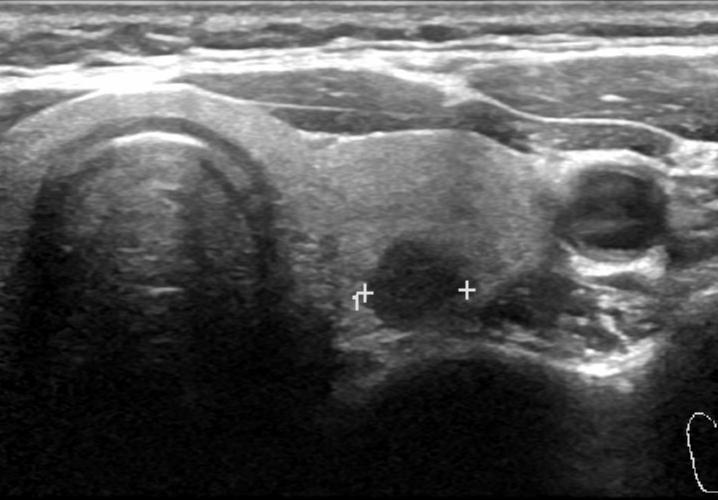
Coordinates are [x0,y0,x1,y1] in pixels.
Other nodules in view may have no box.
Still image from a thyroid ultrasound examination.
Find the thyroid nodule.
The nodule is at [373,223,466,337].
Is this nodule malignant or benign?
Malignant.